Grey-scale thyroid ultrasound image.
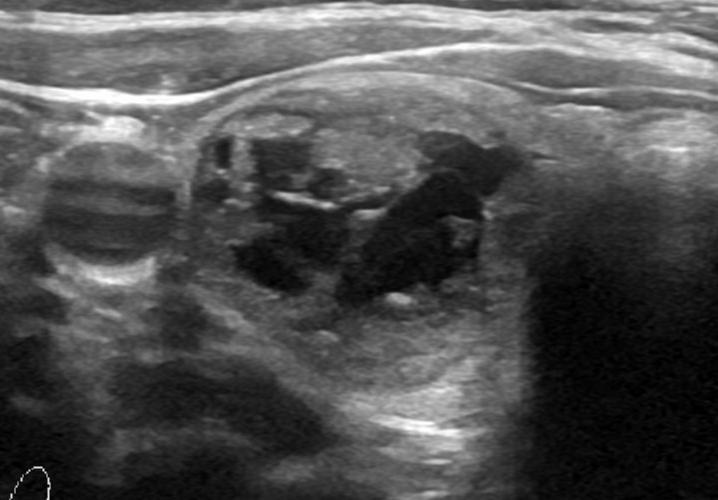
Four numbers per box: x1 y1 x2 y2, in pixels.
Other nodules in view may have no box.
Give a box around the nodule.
At (184 75 545 419).
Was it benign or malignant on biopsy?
Benign.